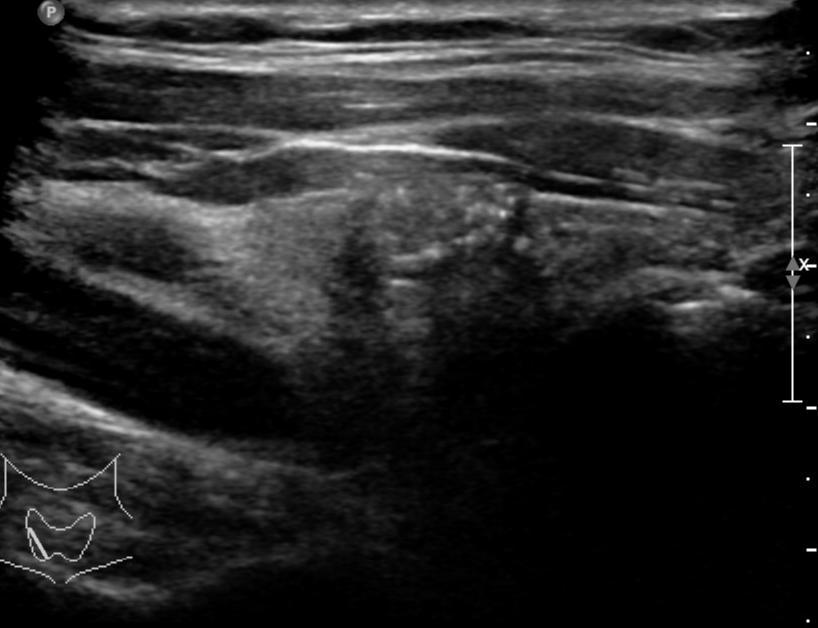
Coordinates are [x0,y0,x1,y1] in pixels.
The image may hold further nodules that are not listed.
Thyroid sonogram, B-mode.
FINDINGS
Thyroid nodule at [335,163,536,282].
BIOPSY
Malignant.